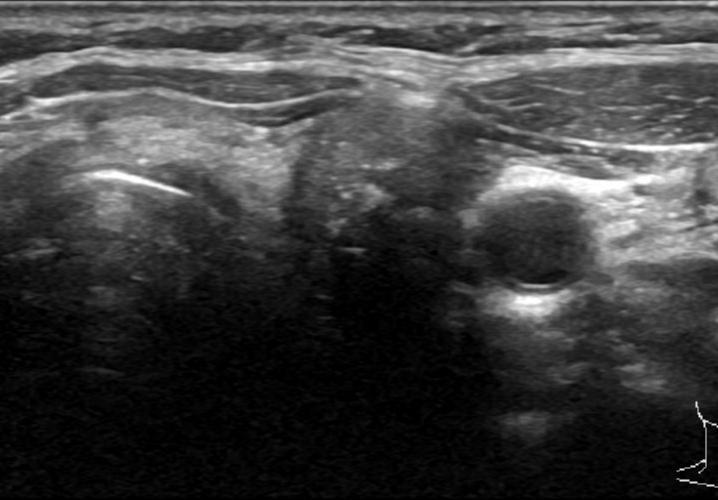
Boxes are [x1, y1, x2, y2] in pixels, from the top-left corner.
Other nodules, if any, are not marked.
B-mode thyroid ultrasound.
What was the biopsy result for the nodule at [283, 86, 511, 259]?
Malignant.